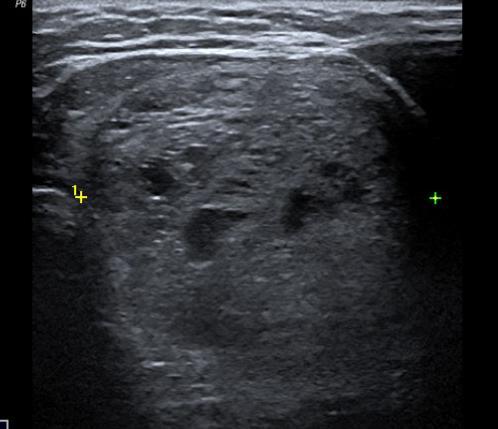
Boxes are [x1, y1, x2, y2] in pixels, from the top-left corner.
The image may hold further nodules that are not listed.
Neck ultrasound showing the thyroid, grey scale.
Ultrasound: The nodule is at [90, 58, 433, 335]. It spans about two thirds of the image width.
Biopsy: Benign nodule.